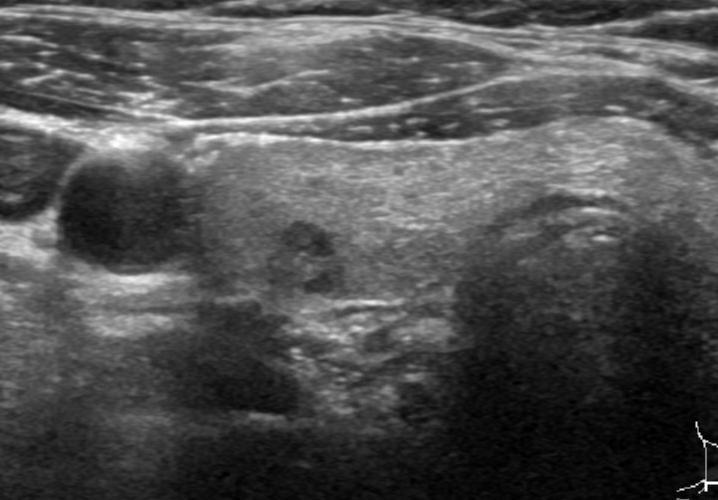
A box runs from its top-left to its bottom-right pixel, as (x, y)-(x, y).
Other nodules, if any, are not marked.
Thyroid sonogram, B-mode.
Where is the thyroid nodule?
The nodule is at (276, 206)-(340, 308).
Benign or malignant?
It was malignant on biopsy.